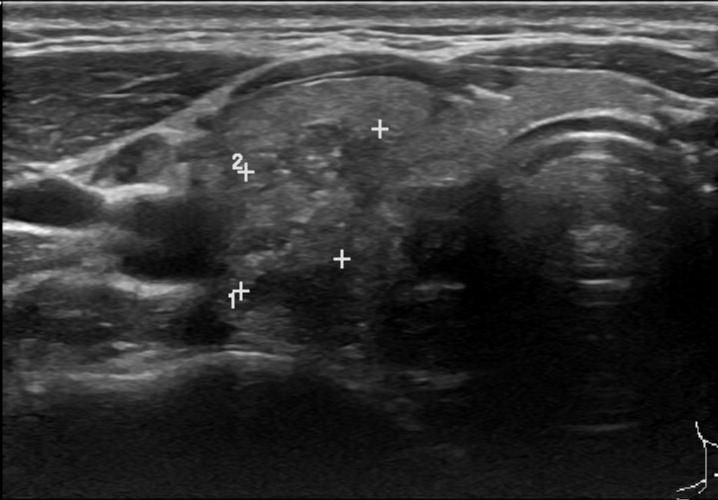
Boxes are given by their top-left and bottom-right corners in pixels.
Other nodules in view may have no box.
Ultrasound of the thyroid gland, two-dimensional grey-scale view.
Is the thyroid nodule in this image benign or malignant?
Malignant on biopsy.
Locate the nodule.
The nodule is at (237,123) to (378,282).